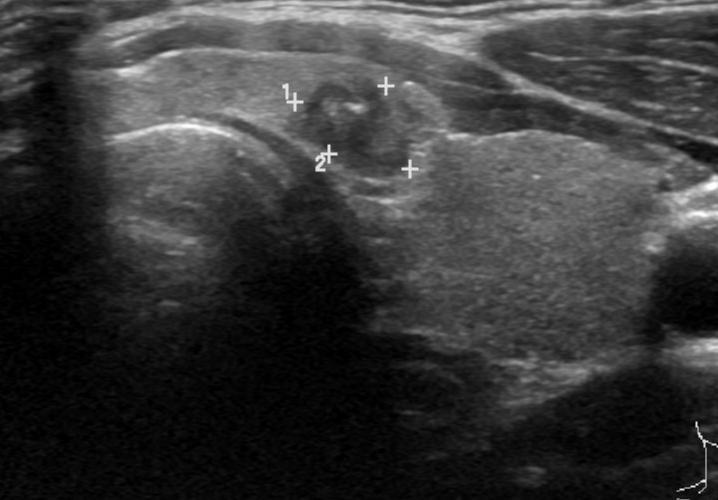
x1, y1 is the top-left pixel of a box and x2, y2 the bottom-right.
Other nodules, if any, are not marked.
Still image from a thyroid ultrasound examination.
FINDINGS
Thyroid nodule at (x1=293 y1=77 x2=417 y2=178).
BIOPSY
Malignant nodule.